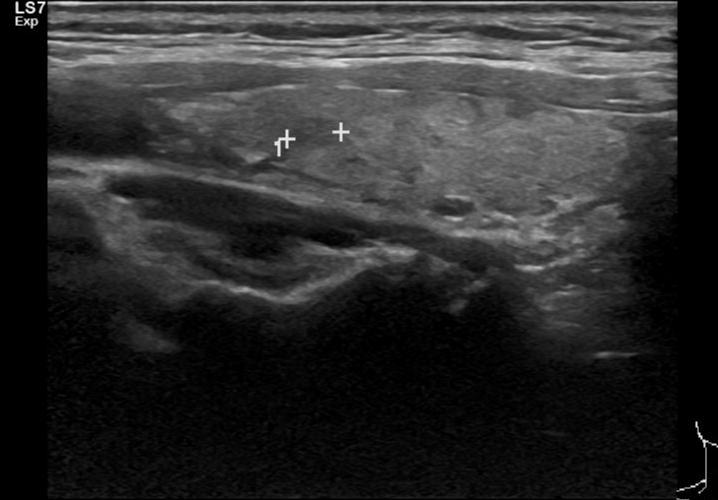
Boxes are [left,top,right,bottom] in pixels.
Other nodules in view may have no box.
Grey-scale thyroid ultrasound image.
nodule box: [295,109,333,152]
biopsy: benign